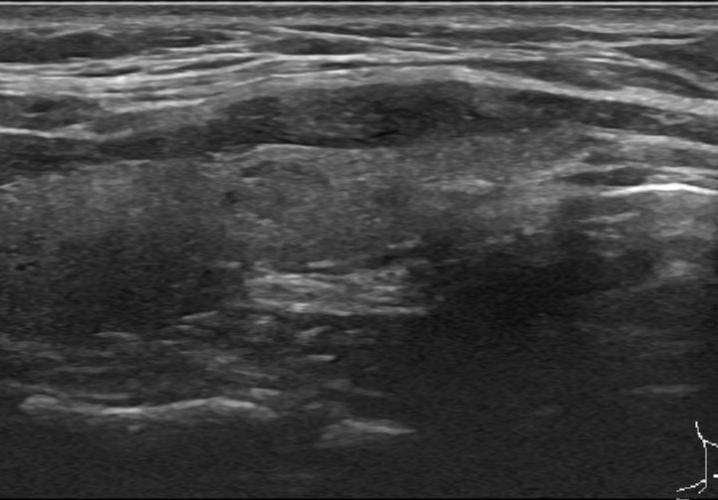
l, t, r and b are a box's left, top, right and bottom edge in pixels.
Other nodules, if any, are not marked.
Thyroid sonogram, B-mode.
A nodule lies at (l=224, t=153, r=316, b=227). Biopsy result: benign.